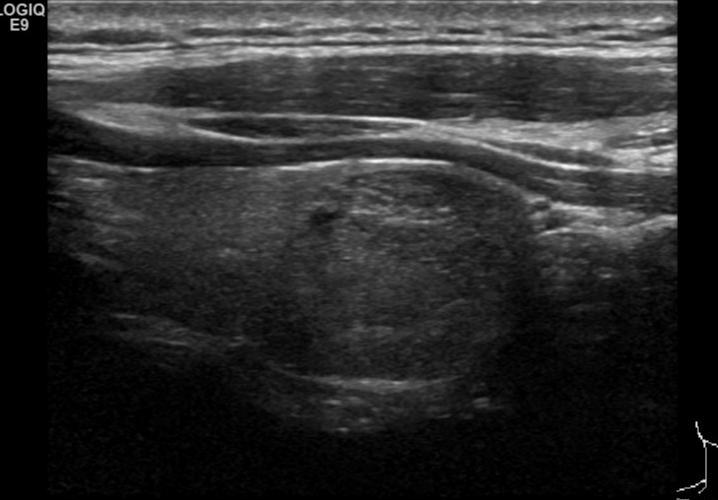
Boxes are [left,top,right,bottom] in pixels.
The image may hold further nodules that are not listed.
B-mode ultrasound of the thyroid.
{"nodules": [{"box": [304,164,546,339]}], "biopsy": "benign"}